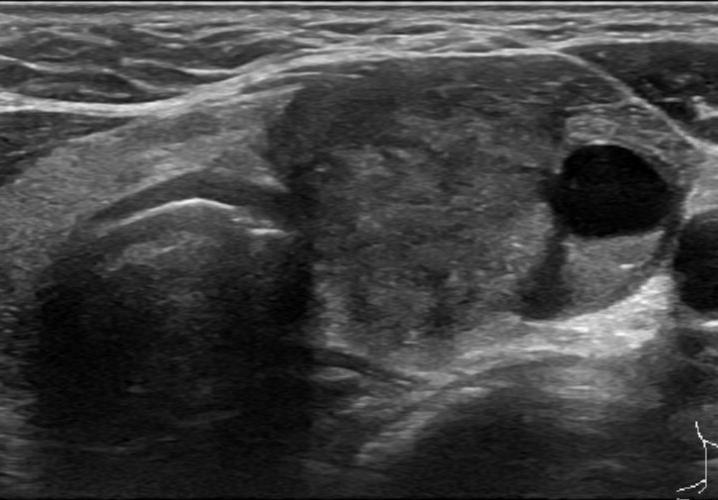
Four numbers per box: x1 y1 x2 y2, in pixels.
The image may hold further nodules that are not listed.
Thyroid sonogram, B-mode.
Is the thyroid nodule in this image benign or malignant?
Biopsy showed a malignant nodule.
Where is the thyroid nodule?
The nodule is at (253 53 695 341).